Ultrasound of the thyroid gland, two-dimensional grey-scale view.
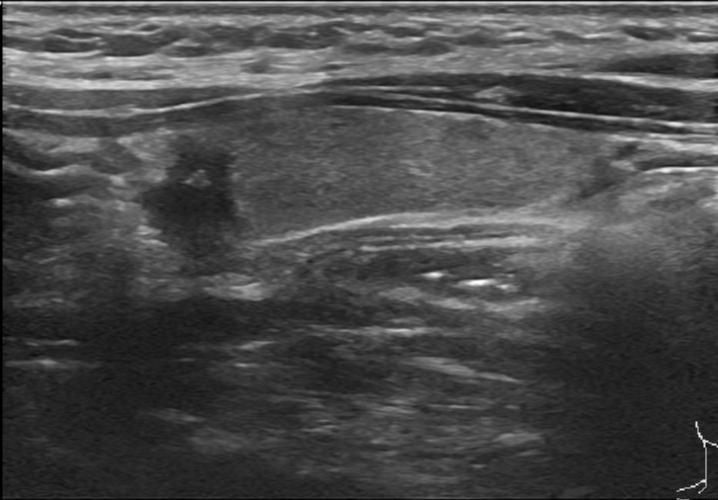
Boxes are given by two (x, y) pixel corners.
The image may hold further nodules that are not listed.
Malignant nodule (biopsy-confirmed): (132, 138)-(256, 268).